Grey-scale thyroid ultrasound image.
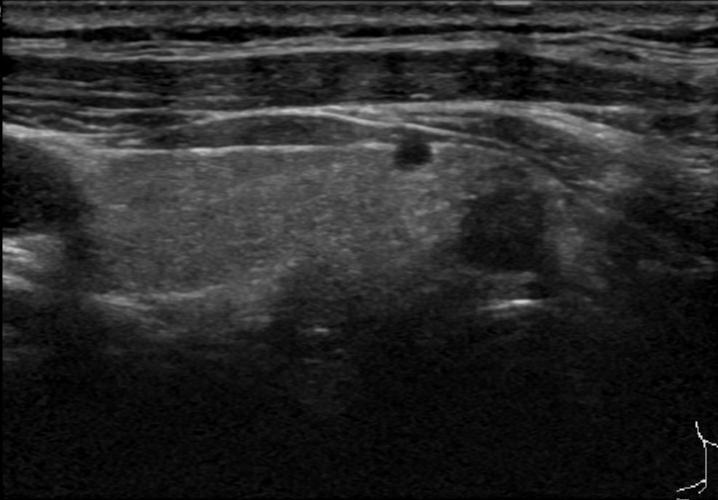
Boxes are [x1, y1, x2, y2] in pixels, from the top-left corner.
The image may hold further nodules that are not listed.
Finding: A thyroid nodule occupies [386, 130, 443, 180]. It spans less than a tenth of the image width.
Outcome: Benign nodule.